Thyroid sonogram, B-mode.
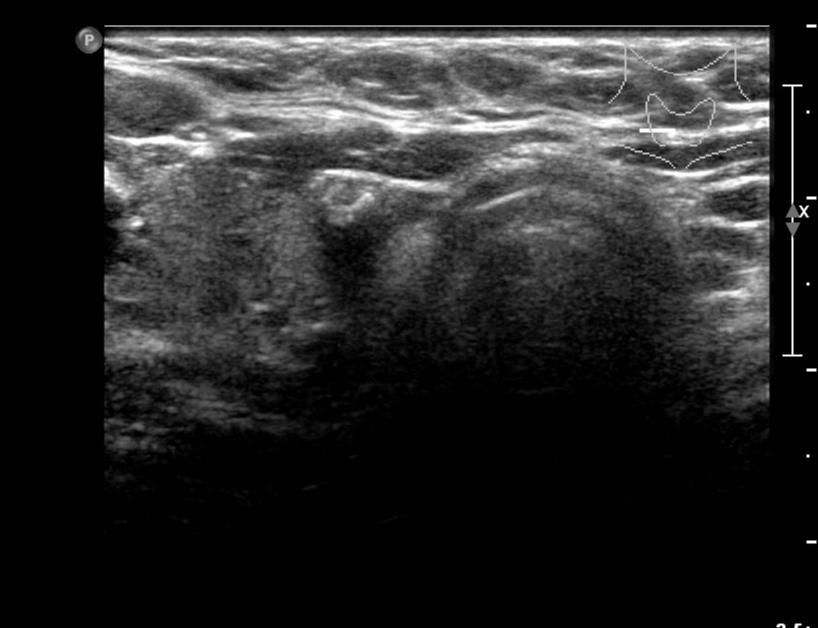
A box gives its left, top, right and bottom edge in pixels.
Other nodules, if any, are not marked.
biopsy: malignant
nodule box: [303, 163, 381, 232]